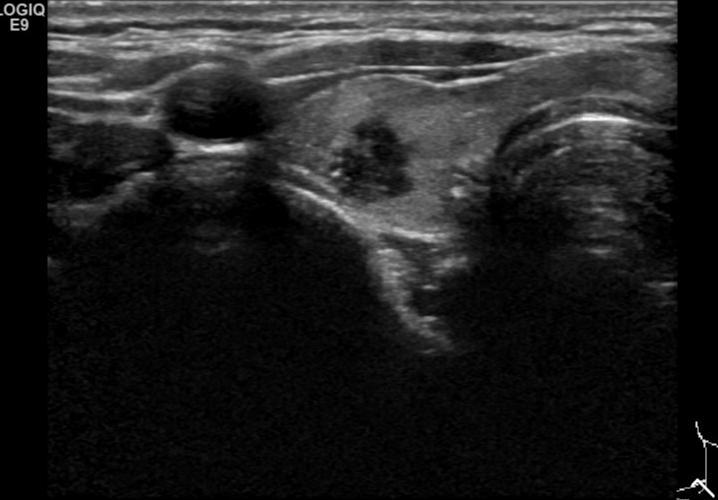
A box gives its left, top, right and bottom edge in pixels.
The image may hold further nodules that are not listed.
Thyroid sonogram, B-mode.
Finding: A nodule lies at [323, 113, 424, 212].
Outcome: Malignant nodule.